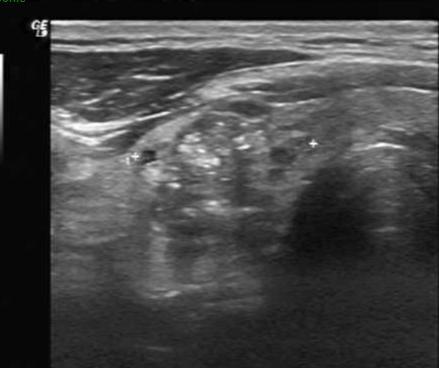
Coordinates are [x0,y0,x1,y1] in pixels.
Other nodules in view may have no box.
Neck ultrasound showing the thyroid, grey scale.
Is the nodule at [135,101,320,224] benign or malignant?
Biopsy showed a malignant nodule.